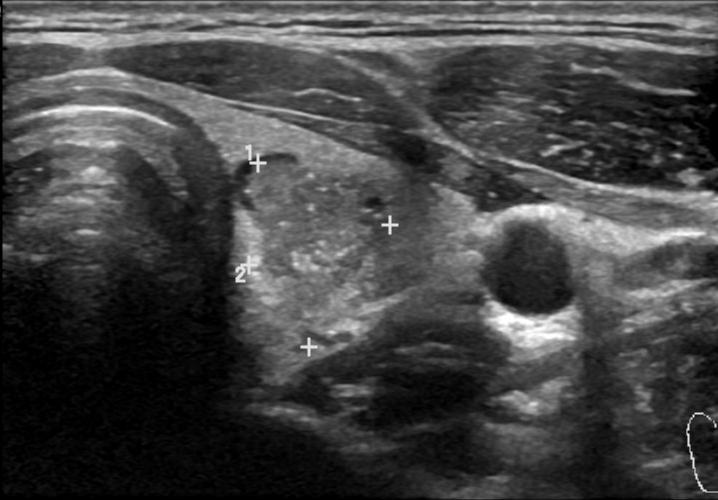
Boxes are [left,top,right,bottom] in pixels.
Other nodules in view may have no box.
Neck ultrasound showing the thyroid, grey scale.
nodule box: [227,148,398,323]
biopsy: malignant